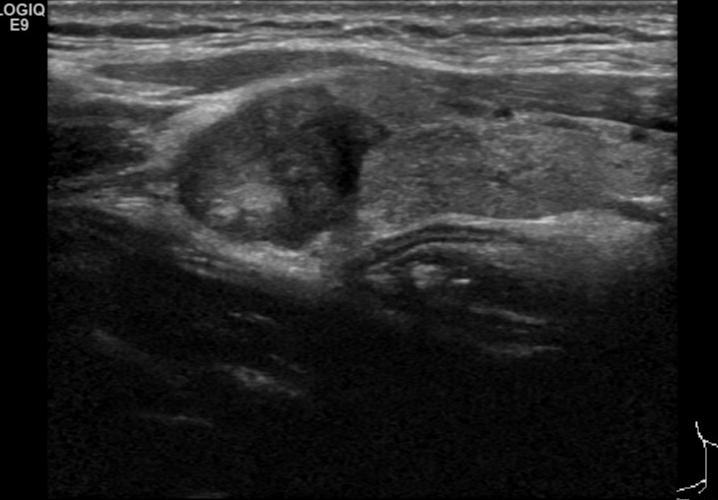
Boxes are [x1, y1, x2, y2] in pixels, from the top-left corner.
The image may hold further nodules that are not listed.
B-mode ultrasound of the thyroid.
Biopsy result: malignant
Nodule: [164, 73, 402, 263]